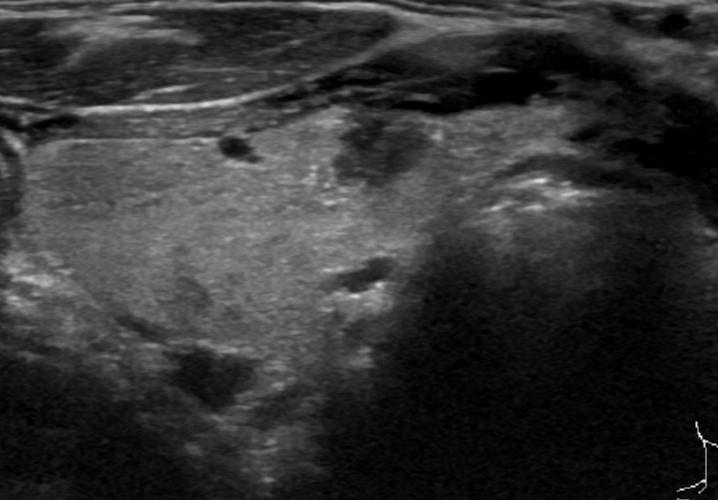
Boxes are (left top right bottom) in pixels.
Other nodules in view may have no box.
Neck ultrasound showing the thyroid, grey scale.
biopsy: malignant
nodule box: (321 106 438 184)